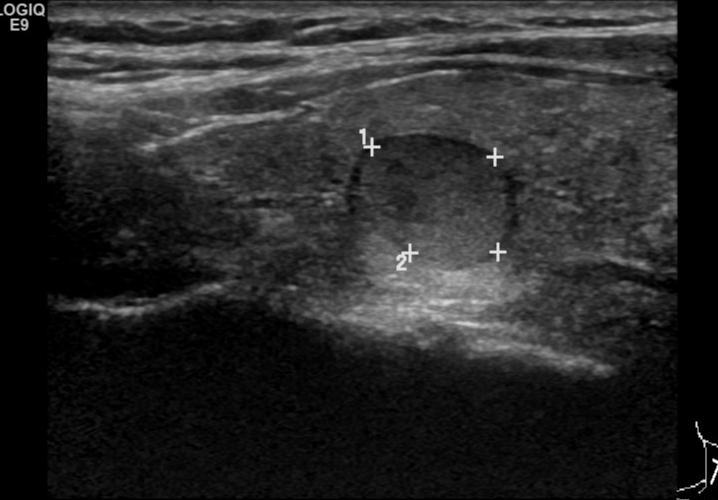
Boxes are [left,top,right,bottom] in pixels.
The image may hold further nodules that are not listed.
Grey-scale thyroid ultrasound image.
{"nodules": [{"box": [348,135,531,243]}], "biopsy": "benign"}